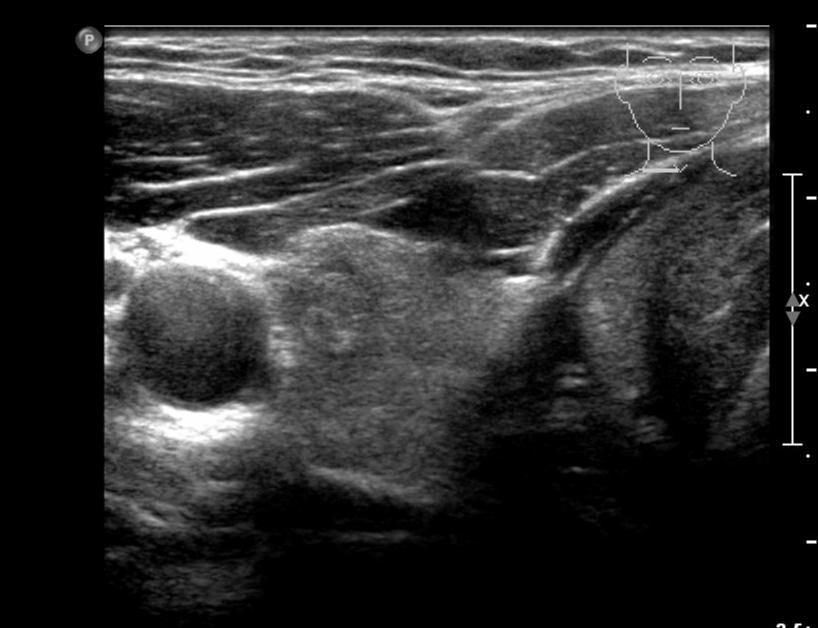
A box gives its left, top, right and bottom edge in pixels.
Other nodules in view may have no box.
B-mode ultrasound of the thyroid.
Thyroid nodule at [286, 251, 372, 367]. Biopsy confirmed a malignant nodule.